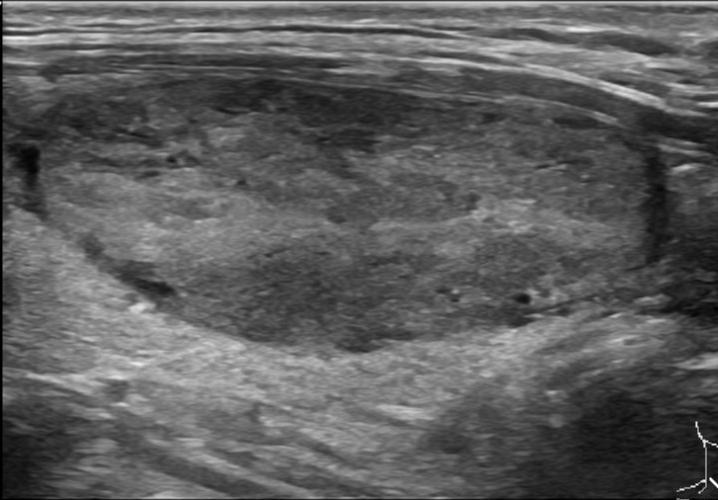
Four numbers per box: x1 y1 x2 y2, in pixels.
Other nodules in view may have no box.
Neck ultrasound showing the thyroid, grey scale.
FINDINGS
There is a thyroid nodule at (31 46 693 363).
BIOPSY
Malignant.